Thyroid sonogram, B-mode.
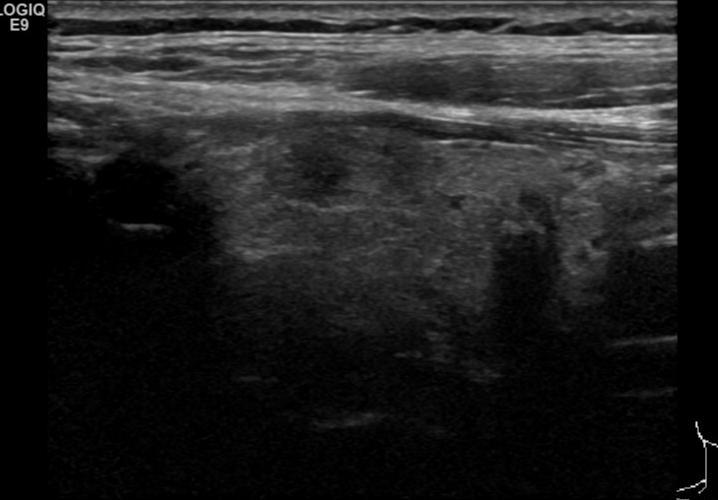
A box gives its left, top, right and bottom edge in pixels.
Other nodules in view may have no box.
The nodule is at [487, 176, 564, 278]. It spans about a tenth of the image width. It was malignant on biopsy.